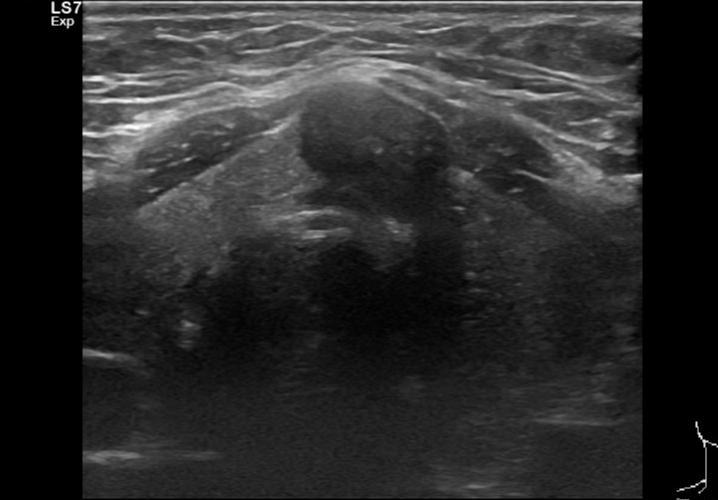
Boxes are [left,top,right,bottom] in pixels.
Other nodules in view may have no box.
Grey-scale thyroid ultrasound image.
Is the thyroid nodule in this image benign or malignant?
Malignant on biopsy.
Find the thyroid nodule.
At [297,71,469,227].